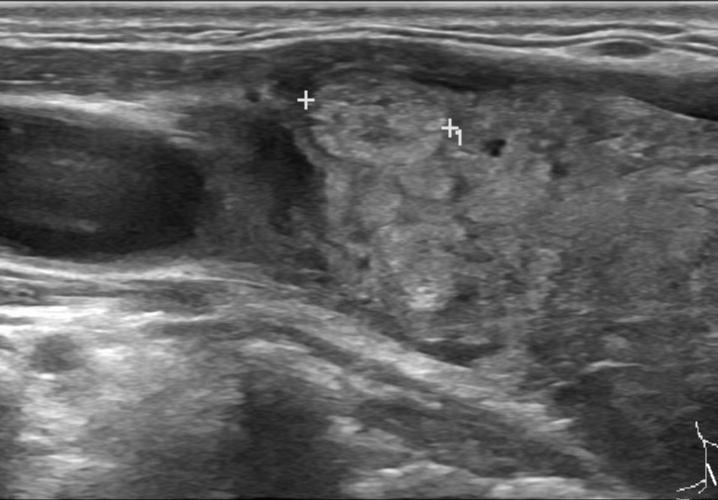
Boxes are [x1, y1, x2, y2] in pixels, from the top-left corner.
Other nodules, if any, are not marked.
B-mode ultrasound of the thyroid.
The nodule is at [307, 71, 454, 171]. The biopsy-confirmed diagnosis is benign.